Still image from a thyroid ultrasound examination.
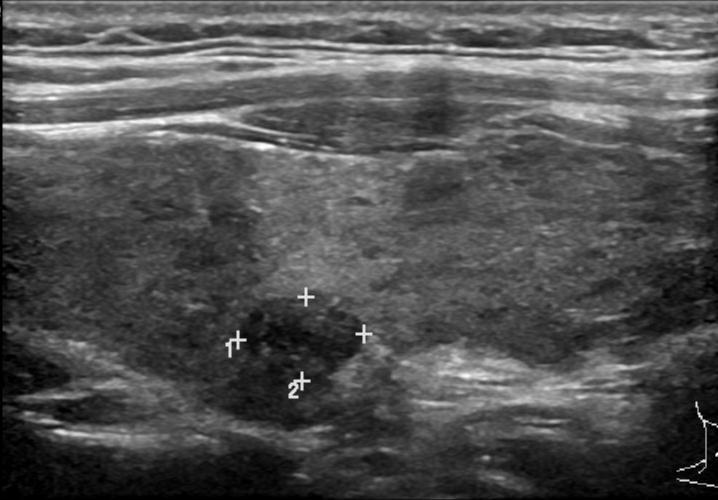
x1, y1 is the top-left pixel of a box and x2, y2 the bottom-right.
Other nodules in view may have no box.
A thyroid nodule occupies (x1=244 y1=299 x2=357 y2=376). It was malignant on biopsy.